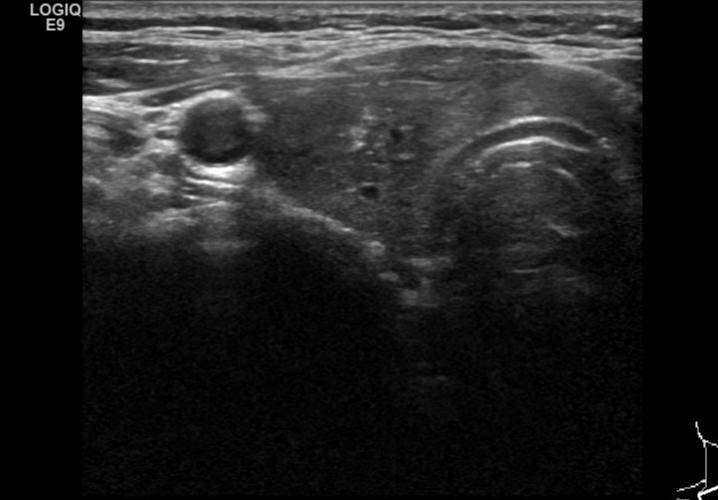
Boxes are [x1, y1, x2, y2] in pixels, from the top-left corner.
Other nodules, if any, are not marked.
Ultrasound of the thyroid gland, two-dimensional grey-scale view.
Malignant nodule (biopsy-confirmed): [339, 95, 448, 196].